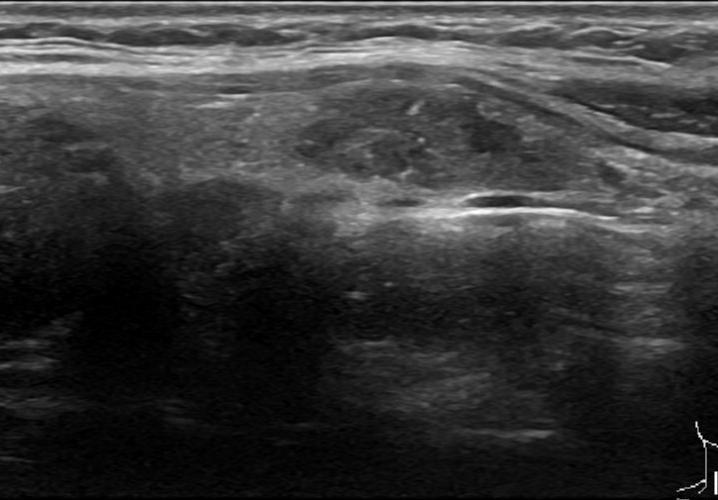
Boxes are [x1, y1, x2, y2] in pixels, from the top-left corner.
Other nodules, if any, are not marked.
Neck ultrasound showing the thyroid, grey scale.
A thyroid nodule occupies [297, 71, 518, 196]. Biopsy showed it to be malignant.